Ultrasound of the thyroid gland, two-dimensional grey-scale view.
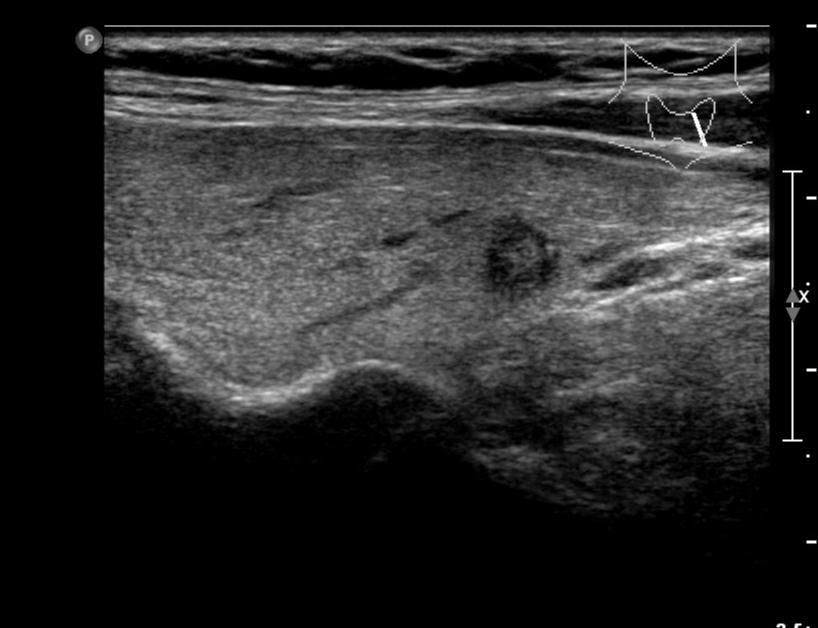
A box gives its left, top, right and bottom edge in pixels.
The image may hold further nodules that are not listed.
A malignant thyroid nodule, confirmed by biopsy, at [469, 200, 566, 319].